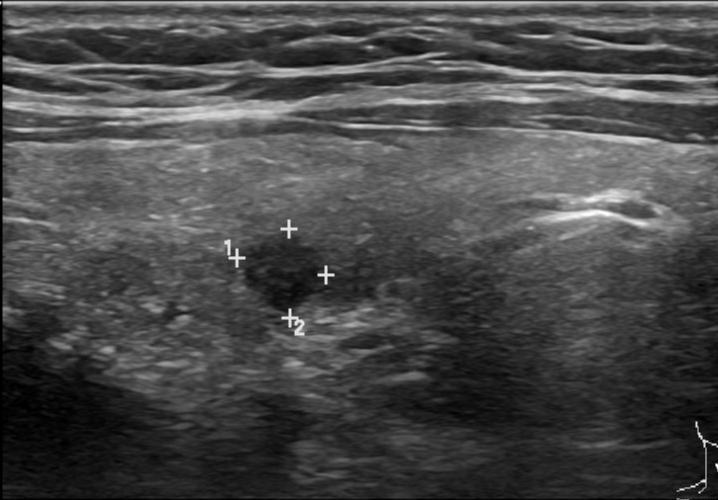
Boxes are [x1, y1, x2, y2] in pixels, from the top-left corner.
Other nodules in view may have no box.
Still image from a thyroid ultrasound examination.
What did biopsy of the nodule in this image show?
Biopsy showed a malignant nodule.
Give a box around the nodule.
At [243, 236, 324, 311].